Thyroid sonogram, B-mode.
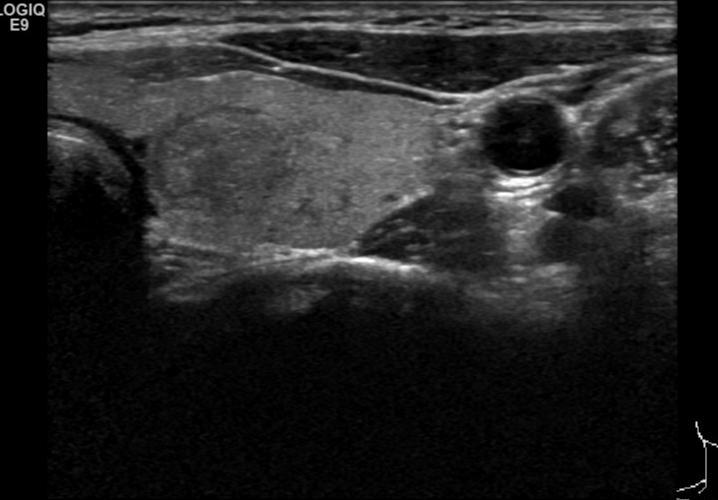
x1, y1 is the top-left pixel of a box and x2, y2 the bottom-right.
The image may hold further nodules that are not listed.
Benign nodule (biopsy-confirmed): (x1=142 y1=105 x2=331 y2=244).